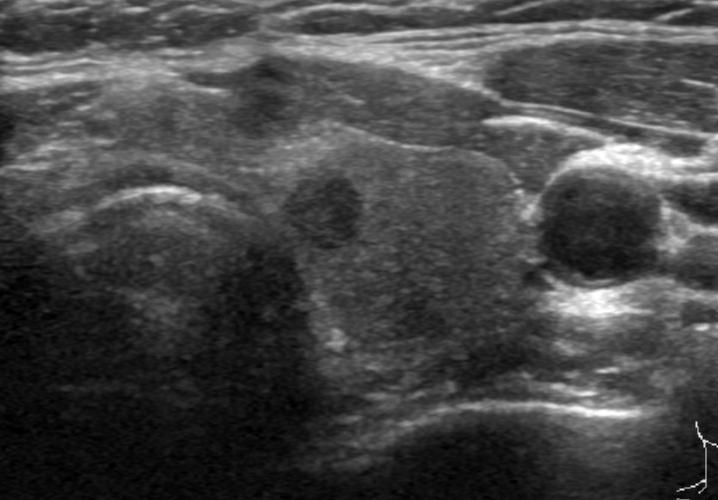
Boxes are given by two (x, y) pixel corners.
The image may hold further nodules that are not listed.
Grey-scale thyroid ultrasound image.
A malignant thyroid nodule, confirmed by biopsy, at (282, 165)-(375, 260). It spans about an eighth of the image width.